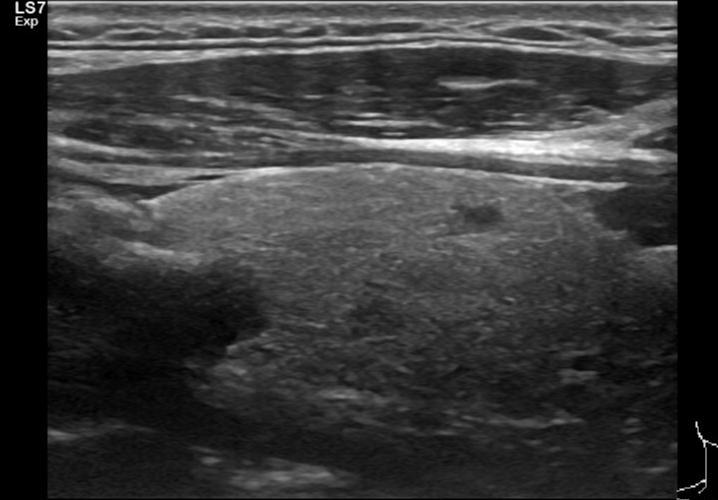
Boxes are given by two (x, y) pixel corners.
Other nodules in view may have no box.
This is a B-mode ultrasound image of the thyroid gland.
Nodule: (450, 190)-(506, 236)
Biopsy result: benign